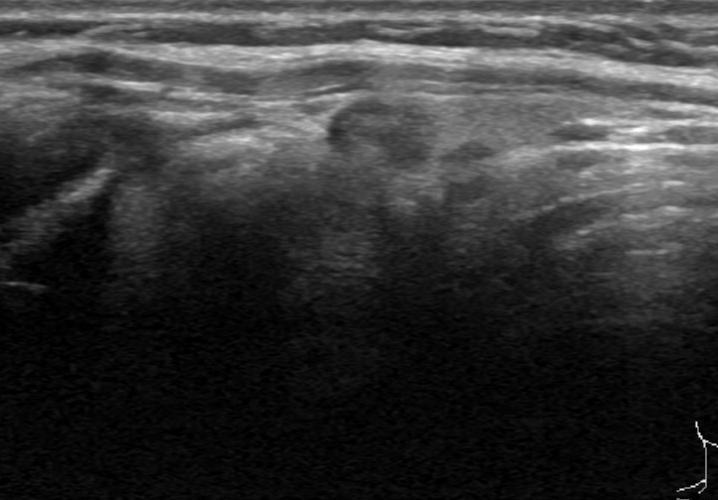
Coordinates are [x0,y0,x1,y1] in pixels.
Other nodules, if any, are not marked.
Neck ultrasound showing the thyroid, grey scale.
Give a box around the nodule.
At [323,89,444,175].
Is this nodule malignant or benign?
Malignant on biopsy.